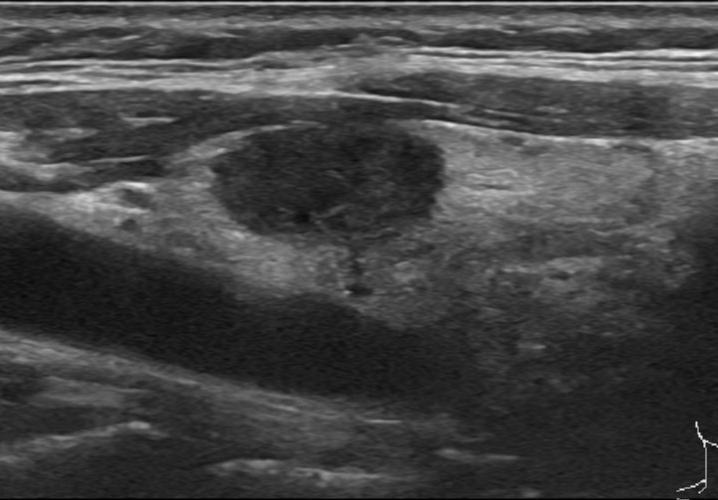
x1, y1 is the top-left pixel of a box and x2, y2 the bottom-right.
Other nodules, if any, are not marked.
Ultrasound of the thyroid gland, two-dimensional grey-scale view.
FINDINGS
There is a thyroid nodule at (x1=203 y1=109 x2=452 y2=244).
BIOPSY
Malignant nodule.